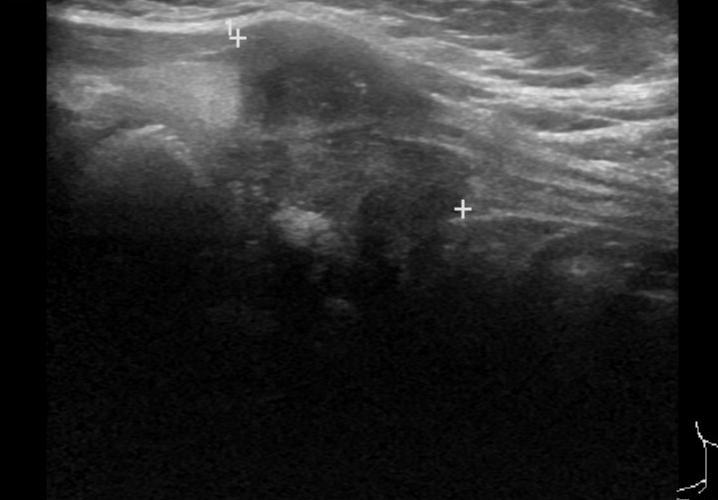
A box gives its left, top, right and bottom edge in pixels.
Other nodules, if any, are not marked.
Ultrasound of the thyroid gland, two-dimensional grey-scale view.
Thyroid nodule at [229, 24, 470, 236]. It spans about a third of the image width. Biopsy result: malignant.